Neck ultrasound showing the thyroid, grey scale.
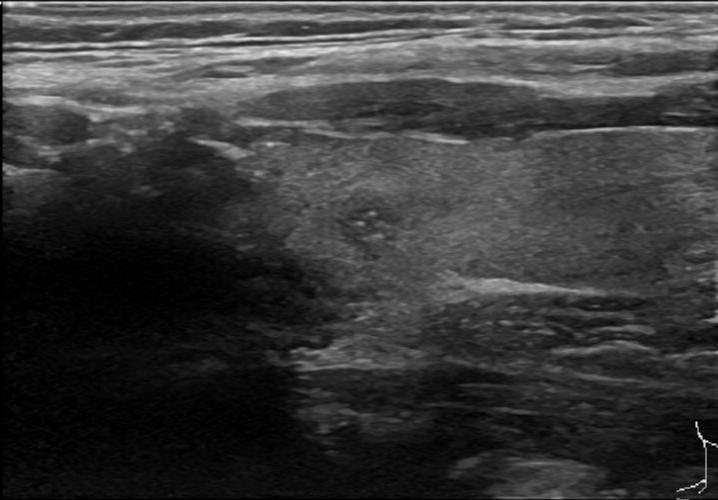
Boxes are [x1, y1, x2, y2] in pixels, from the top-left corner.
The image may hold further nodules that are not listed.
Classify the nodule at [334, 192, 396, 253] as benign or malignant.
Benign on biopsy.